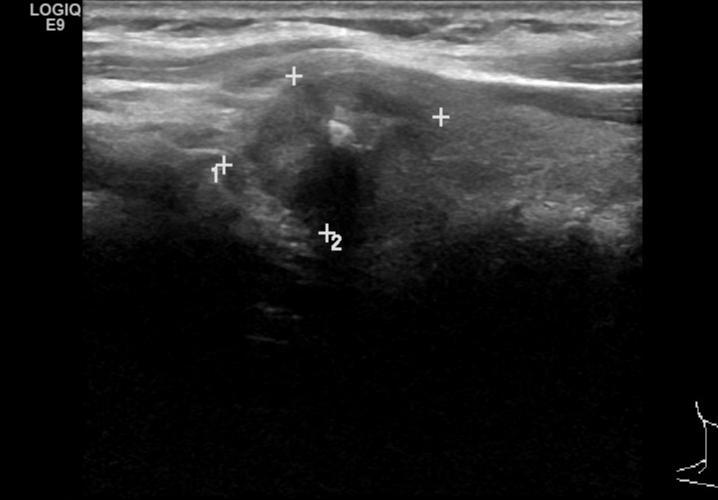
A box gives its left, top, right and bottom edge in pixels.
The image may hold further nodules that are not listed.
This is a B-mode ultrasound image of the thyroid gland.
{"nodules": [{"box": [228, 73, 433, 223]}], "biopsy": "malignant"}